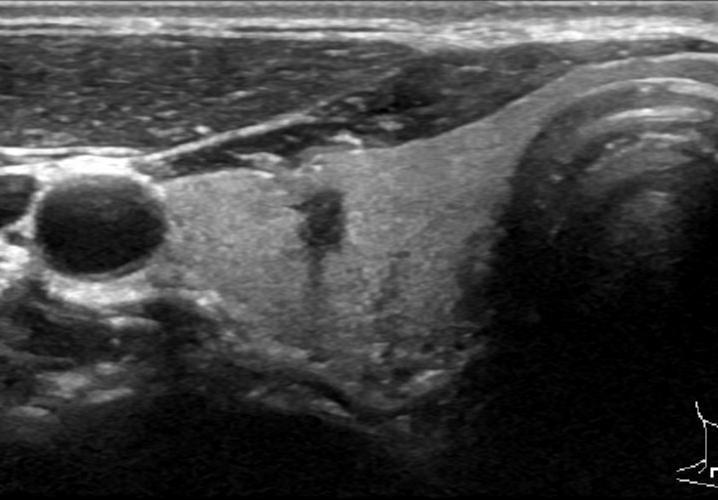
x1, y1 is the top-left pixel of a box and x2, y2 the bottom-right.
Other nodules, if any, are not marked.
Grey-scale thyroid ultrasound image.
Ultrasound: A nodule lies at (x1=279 y1=182 x2=362 y2=264). It spans about an eighth of the image width.
Biopsy: Malignant nodule.